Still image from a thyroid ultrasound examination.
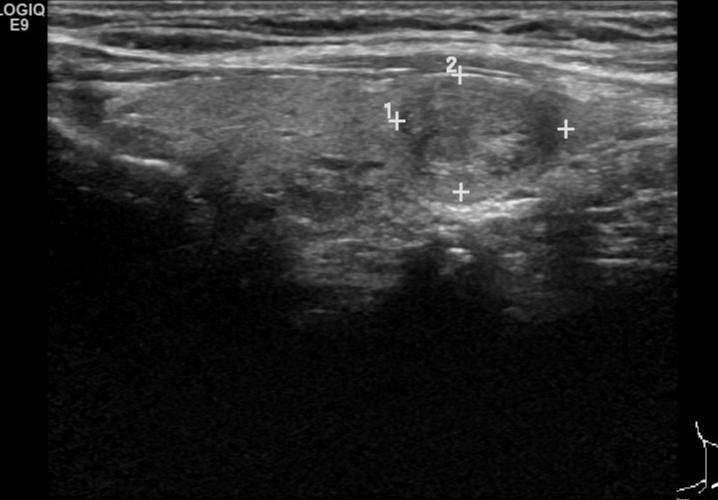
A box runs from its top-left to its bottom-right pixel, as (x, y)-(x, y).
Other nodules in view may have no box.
A benign thyroid nodule, confirmed by biopsy, at (395, 69)-(569, 202).